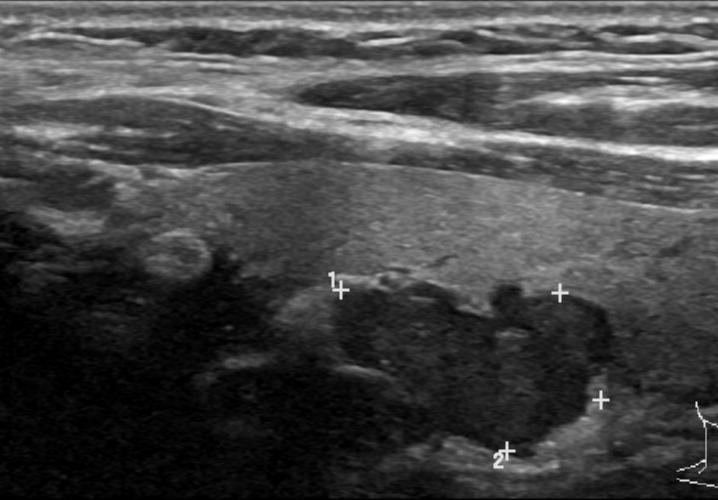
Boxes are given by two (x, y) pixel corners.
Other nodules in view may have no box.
Still image from a thyroid ultrasound examination.
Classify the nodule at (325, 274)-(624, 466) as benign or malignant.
Biopsy showed a malignant nodule.